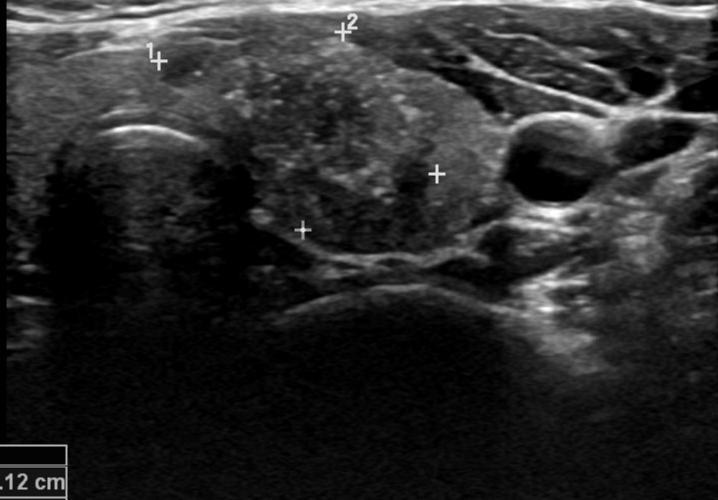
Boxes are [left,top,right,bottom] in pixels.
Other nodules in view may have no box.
Thyroid sonogram, B-mode.
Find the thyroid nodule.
[161,19,429,224]
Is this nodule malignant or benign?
It was malignant on biopsy.